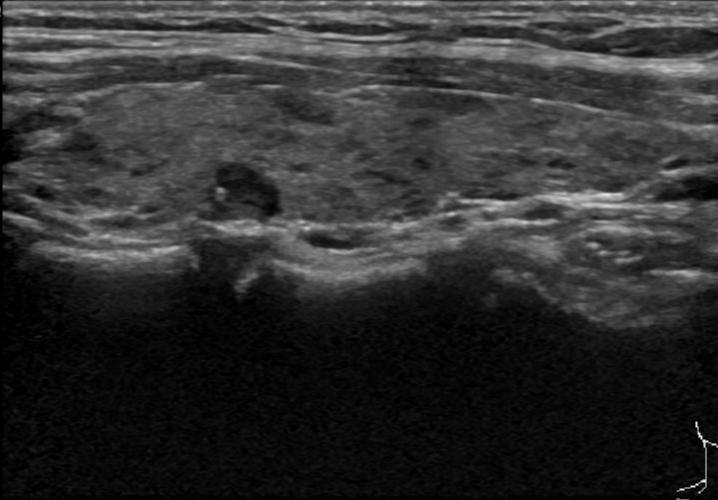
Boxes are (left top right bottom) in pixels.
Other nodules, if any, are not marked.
This is a B-mode ultrasound image of the thyroid gland.
nodule box: (185 150 287 230)
biopsy: malignant